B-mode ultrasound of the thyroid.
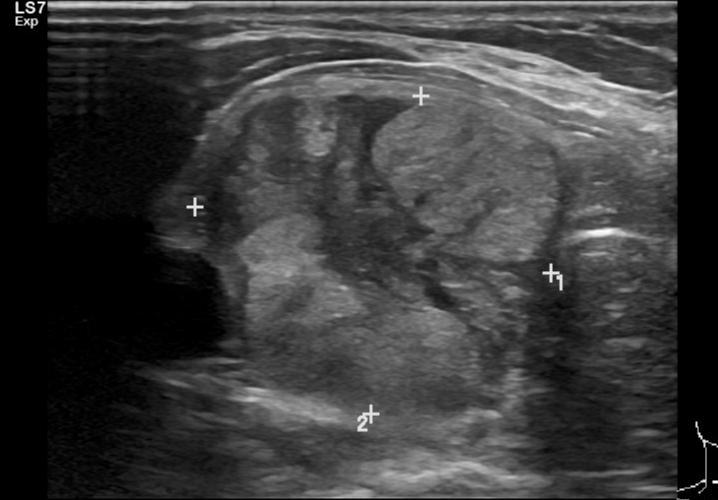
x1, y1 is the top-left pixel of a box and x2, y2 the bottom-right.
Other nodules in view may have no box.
Location: (x1=216 y1=87 x2=562 y2=404)
Pathology: benign